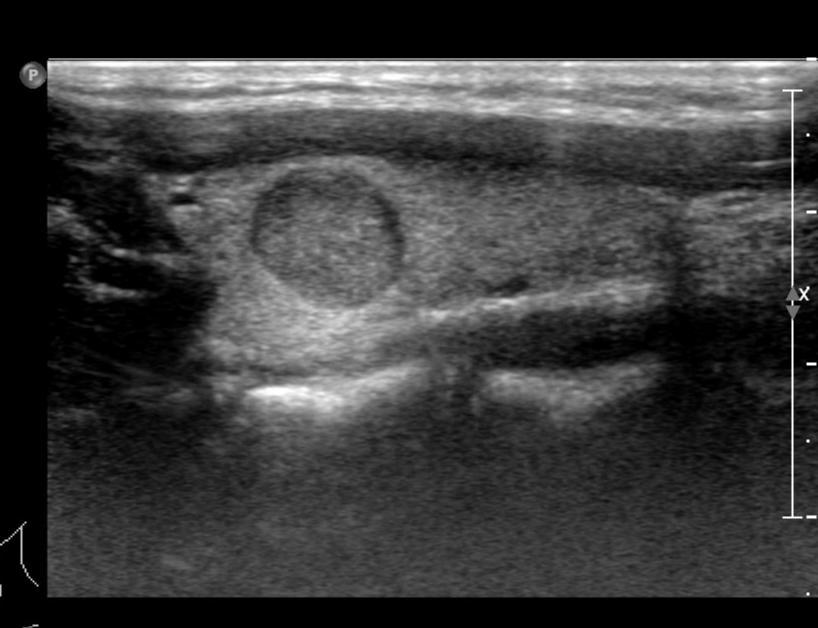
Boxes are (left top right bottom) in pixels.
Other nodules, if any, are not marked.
B-mode thyroid ultrasound.
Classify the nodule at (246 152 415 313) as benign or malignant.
Malignant on biopsy.